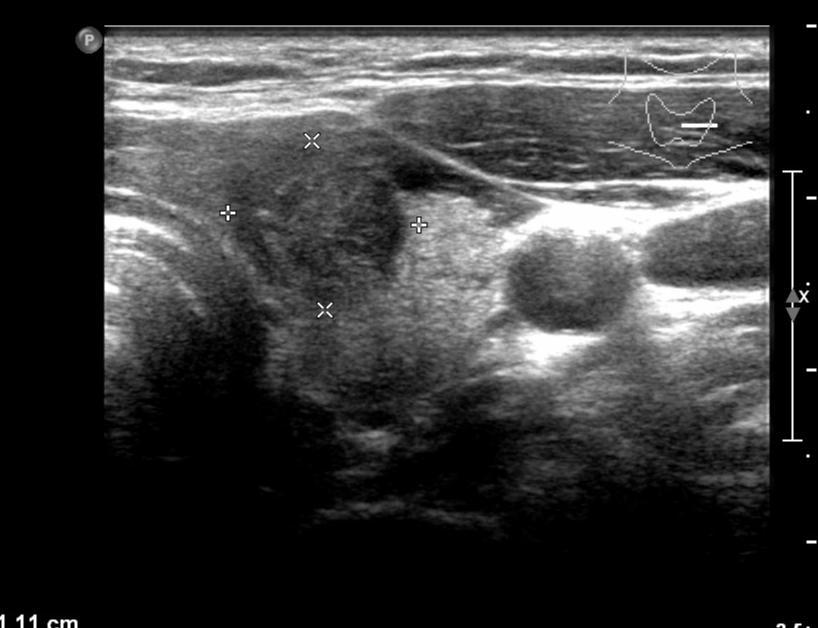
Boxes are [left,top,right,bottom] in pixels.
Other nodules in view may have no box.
B-mode ultrasound of the thyroid.
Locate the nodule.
The nodule is at [228,145,410,301].
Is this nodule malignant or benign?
It was malignant on biopsy.